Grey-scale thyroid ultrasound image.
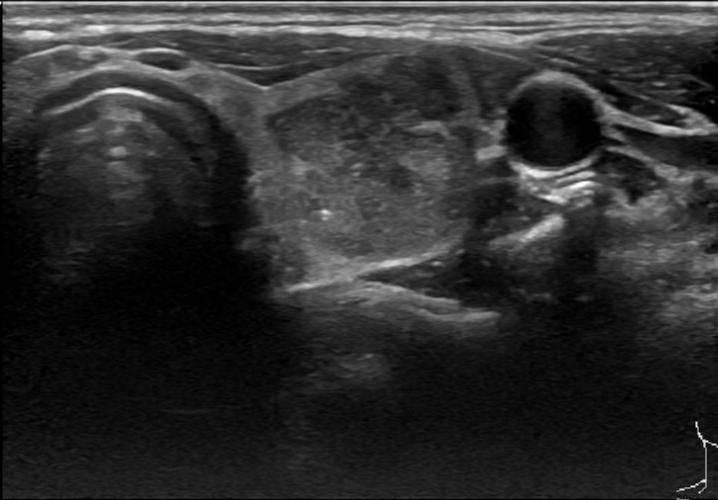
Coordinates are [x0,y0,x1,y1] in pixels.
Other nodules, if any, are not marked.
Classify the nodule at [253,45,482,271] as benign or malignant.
It was malignant on biopsy.